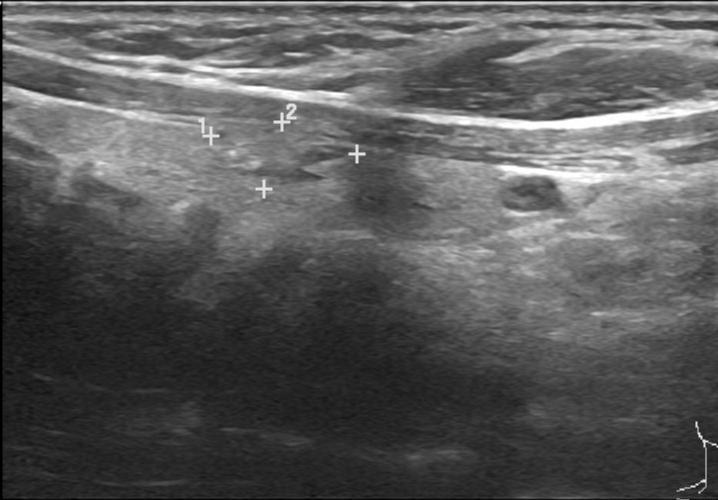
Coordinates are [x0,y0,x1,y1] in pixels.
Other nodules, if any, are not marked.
Grey-scale thyroid ultrasound image.
Benign nodule (biopsy-confirmed): [223,123,354,188].